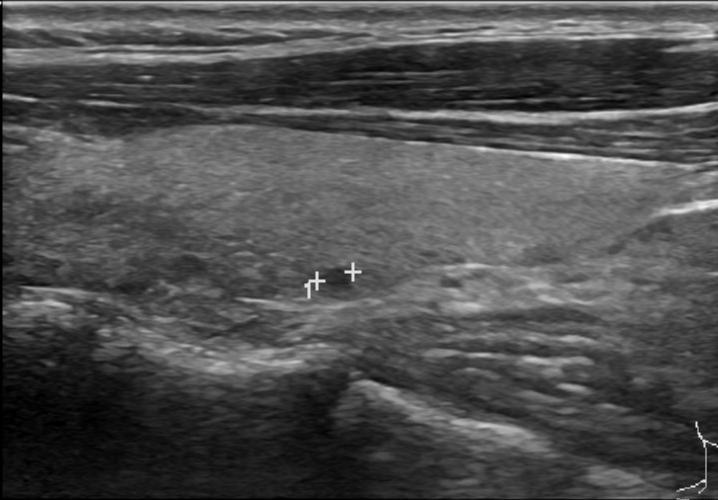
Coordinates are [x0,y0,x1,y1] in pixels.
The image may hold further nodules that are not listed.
Neck ultrasound showing the thyroid, grey scale.
Thyroid nodule at [319,259,346,292]. Its width is under a tenth of the image's. Biopsy confirmed a benign nodule.